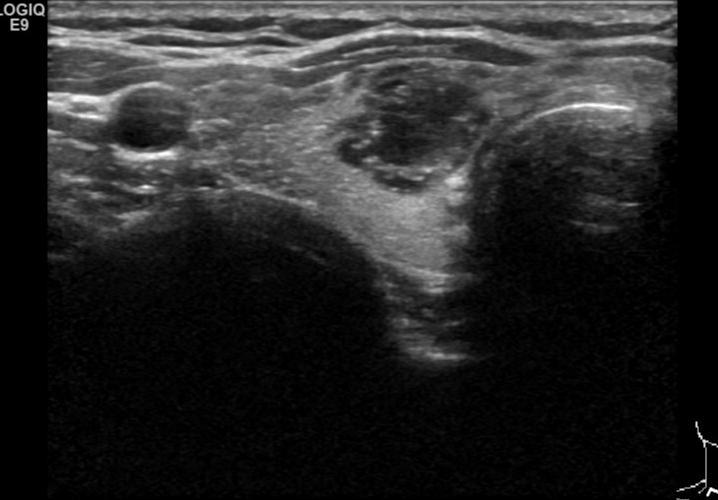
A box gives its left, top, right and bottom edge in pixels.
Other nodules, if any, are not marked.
Grey-scale thyroid ultrasound image.
{"nodules": [{"box": [325, 61, 497, 202]}], "biopsy": "malignant"}